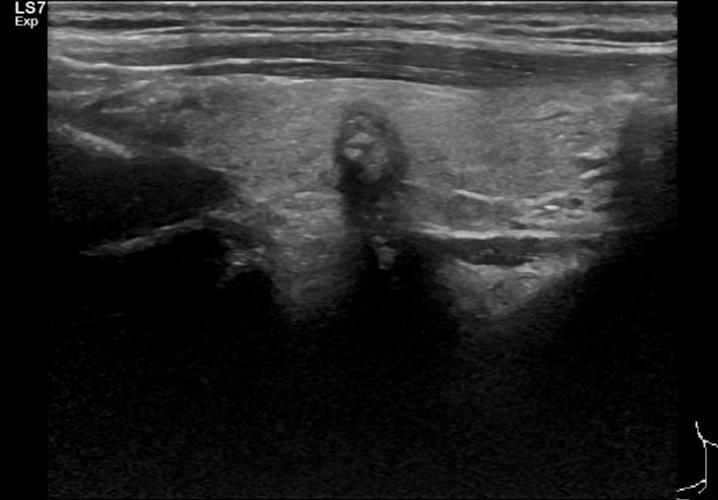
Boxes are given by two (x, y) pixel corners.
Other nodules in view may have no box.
Still image from a thyroid ultrasound examination.
A nodule lies at (326, 98)-(416, 202). Its width is about an eighth of the image's. The biopsy-confirmed diagnosis is malignant.